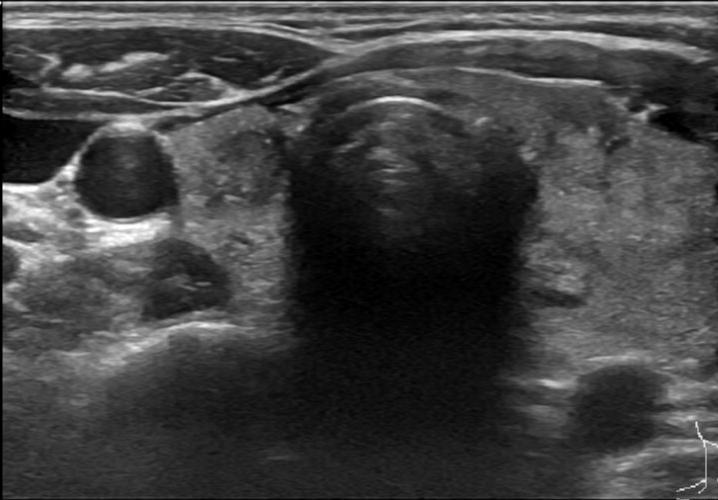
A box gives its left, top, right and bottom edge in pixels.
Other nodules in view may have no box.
Thyroid sonogram, B-mode.
Ultrasound: Thyroid nodule at [213, 119, 287, 216].
Biopsy: Malignant nodule.